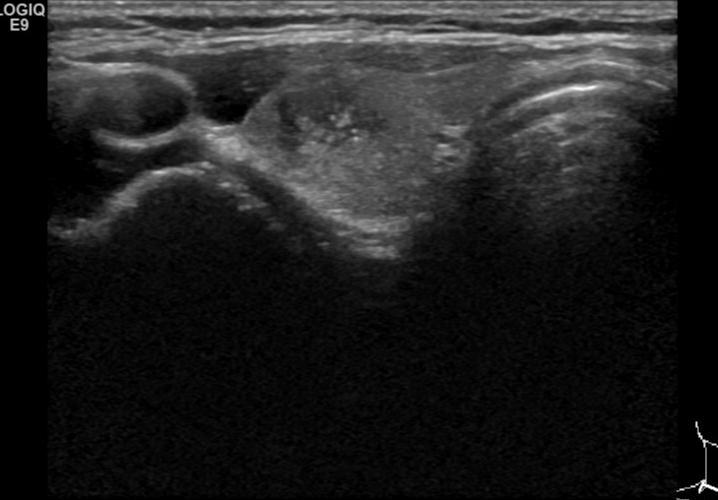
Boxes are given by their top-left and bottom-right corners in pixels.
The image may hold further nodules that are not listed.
B-mode ultrasound of the thyroid.
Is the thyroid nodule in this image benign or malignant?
It was malignant on biopsy.
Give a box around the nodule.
At (267,57) to (390,155).